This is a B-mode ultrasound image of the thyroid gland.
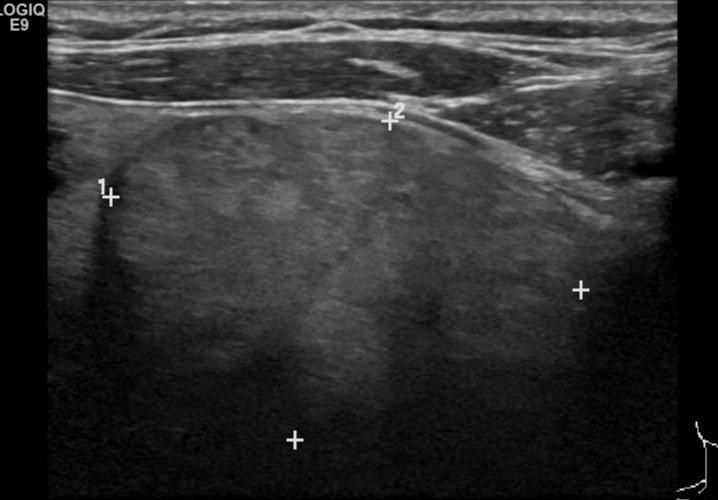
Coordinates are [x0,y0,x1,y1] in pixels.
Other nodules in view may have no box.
{"nodules": [{"box": [102,108,580,426]}], "biopsy": "benign"}